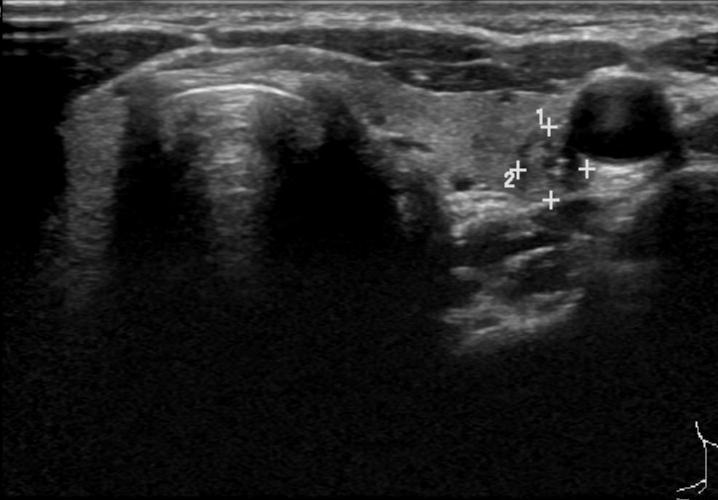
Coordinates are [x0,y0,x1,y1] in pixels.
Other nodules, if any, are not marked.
B-mode ultrasound of the thyroid.
Nodule: [521,126,579,200]
Biopsy result: malignant